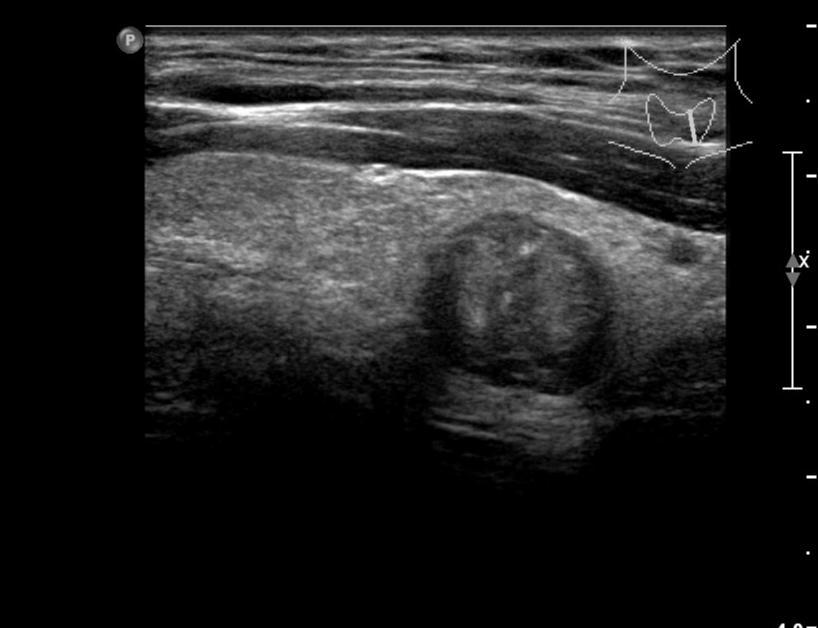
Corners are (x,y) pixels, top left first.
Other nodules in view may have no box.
This is a B-mode ultrasound image of the thyroid gland.
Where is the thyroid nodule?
The nodule is at (414,196) to (627,410).
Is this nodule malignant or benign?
Malignant on biopsy.